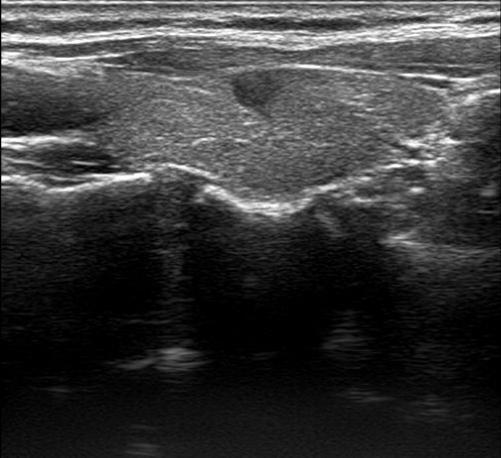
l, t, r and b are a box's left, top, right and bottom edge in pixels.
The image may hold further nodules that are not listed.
Neck ultrasound showing the thyroid, grey scale.
A malignant thyroid nodule, confirmed by biopsy, at (l=225, t=64, r=288, b=115).